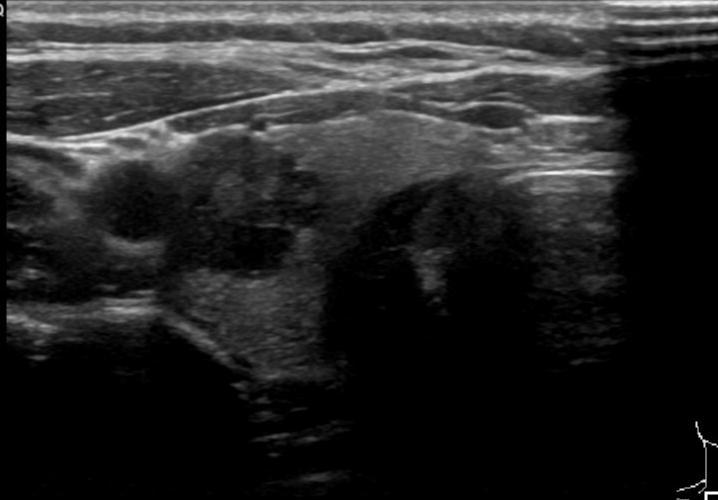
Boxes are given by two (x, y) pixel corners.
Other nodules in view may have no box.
This is a B-mode ultrasound image of the thyroid gland.
There is a thyroid nodule at (167, 131)-(336, 287). It was malignant on biopsy.